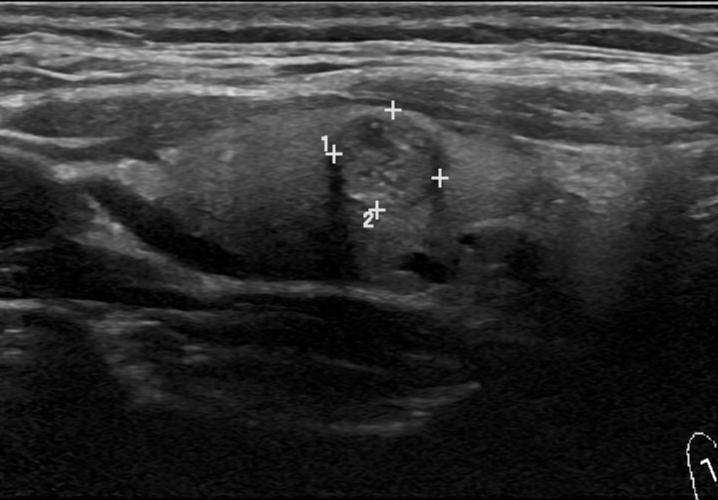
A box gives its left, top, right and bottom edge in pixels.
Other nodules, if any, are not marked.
This is a B-mode ultrasound image of the thyroid gland.
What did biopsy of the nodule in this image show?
Malignant on biopsy.
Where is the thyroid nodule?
[330, 110, 441, 211]